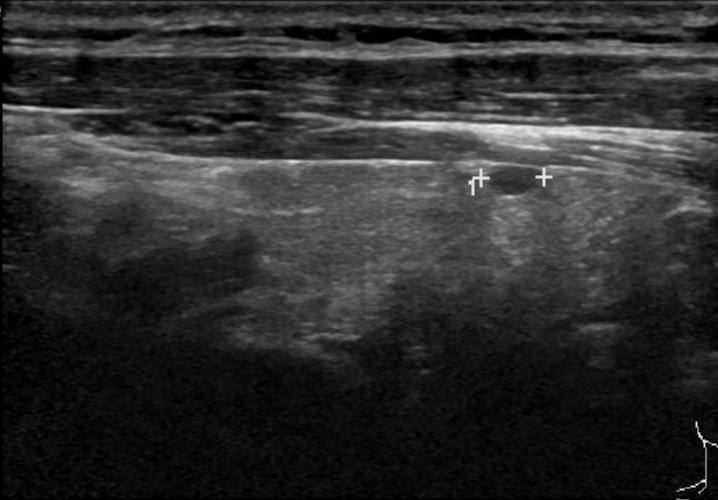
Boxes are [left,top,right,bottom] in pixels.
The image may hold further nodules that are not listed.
B-mode ultrasound of the thyroid.
The nodule is at [487,159,541,201]. Biopsy result: benign.